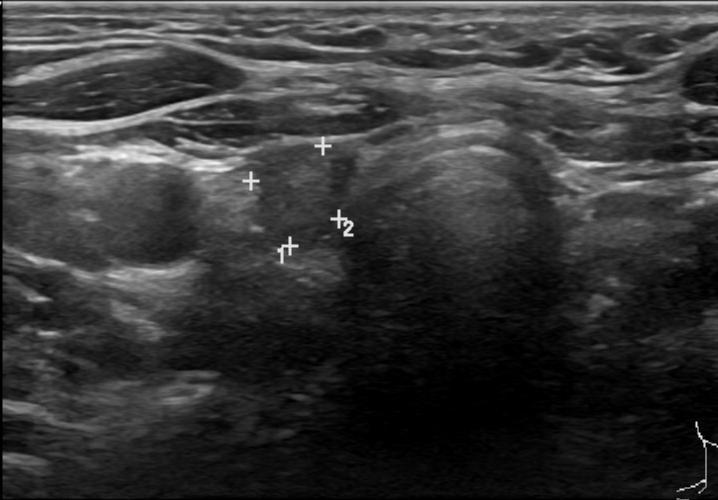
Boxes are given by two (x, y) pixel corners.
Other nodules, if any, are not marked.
Still image from a thyroid ultrasound examination.
A nodule lies at (248, 139)-(341, 256). Its width is about an eighth of the image's. Biopsy result: malignant.